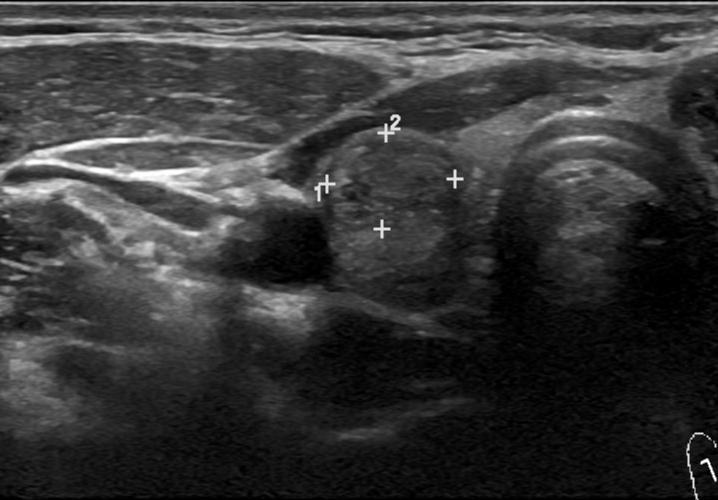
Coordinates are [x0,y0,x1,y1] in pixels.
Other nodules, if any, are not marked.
B-mode ultrasound of the thyroid.
A malignant thyroid nodule, confirmed by biopsy, at [329,133,454,223].